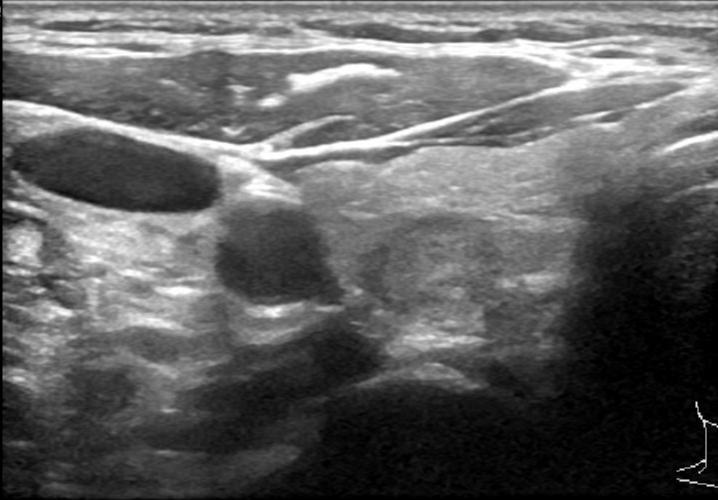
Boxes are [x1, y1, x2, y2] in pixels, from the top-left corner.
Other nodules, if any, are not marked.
Thyroid sonogram, B-mode.
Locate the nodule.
At [366, 202, 507, 319].
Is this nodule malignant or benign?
Benign.